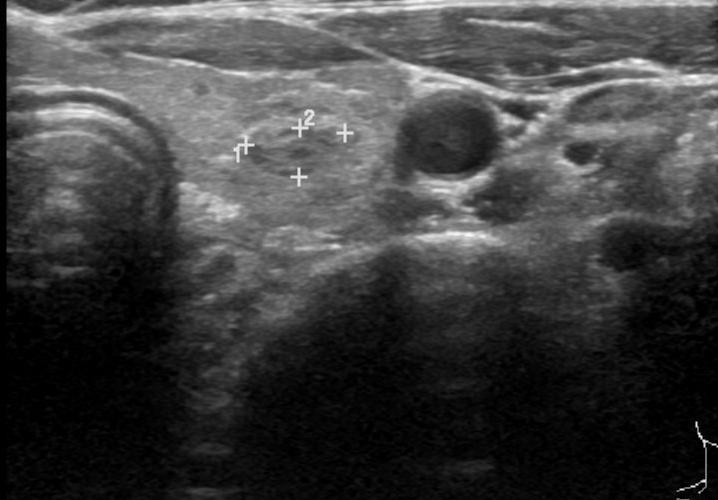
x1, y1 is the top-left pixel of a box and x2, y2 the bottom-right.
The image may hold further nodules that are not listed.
Ultrasound of the thyroid gland, two-dimensional grey-scale view.
Finding: A thyroid nodule is seen at (x1=246 y1=118 x2=345 y2=177).
Outcome: Benign.